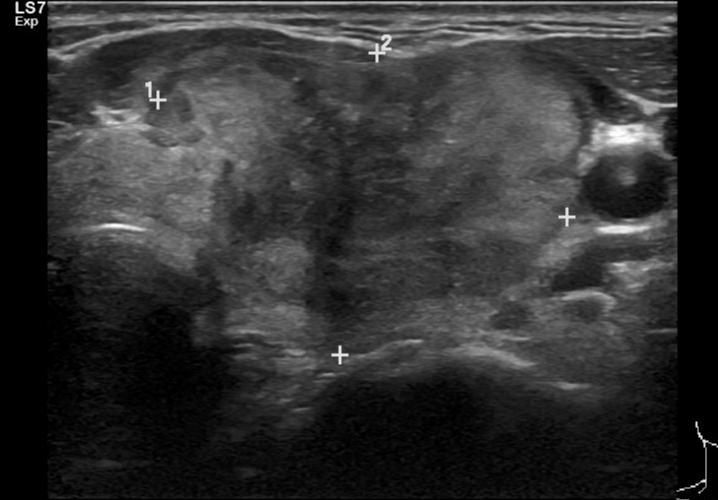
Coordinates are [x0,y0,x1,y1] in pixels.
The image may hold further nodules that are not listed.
This is a B-mode ultrasound image of the thyroid gland.
Ultrasound: A thyroid nodule occupies [151,26,598,363].
Biopsy: Malignant nodule.